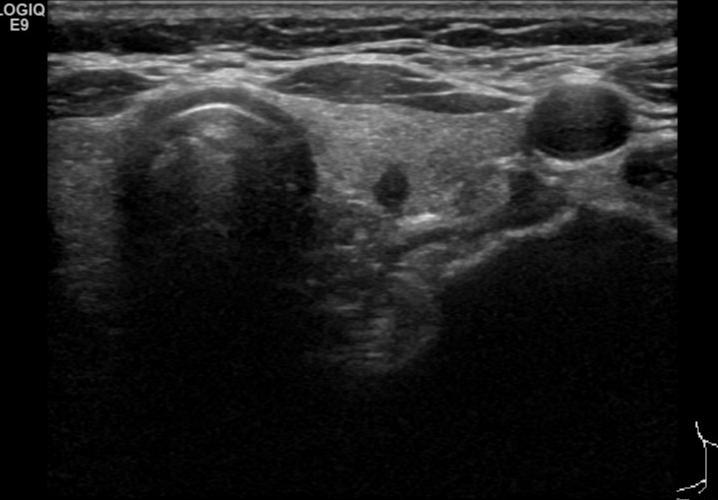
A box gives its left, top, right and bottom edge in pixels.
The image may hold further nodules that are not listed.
Grey-scale thyroid ultrasound image.
Biopsy-proven malignant nodule at [364, 151, 417, 226]. Its width is under a tenth of the image's.